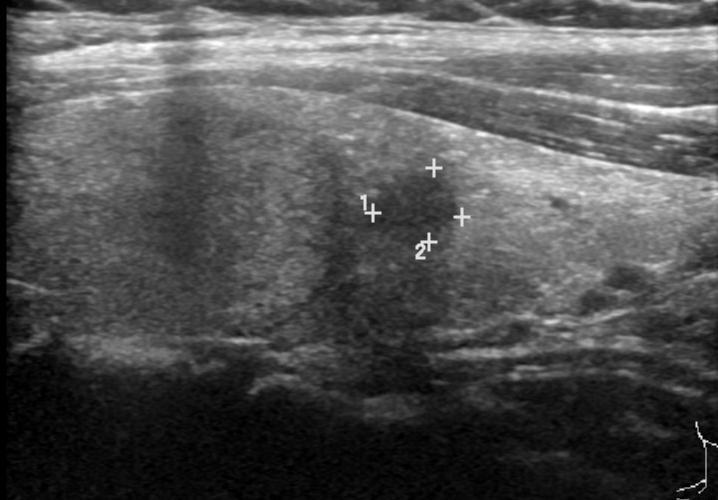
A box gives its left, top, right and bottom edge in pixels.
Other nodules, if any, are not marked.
This is a B-mode ultrasound image of the thyroid gland.
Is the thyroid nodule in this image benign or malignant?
Malignant.
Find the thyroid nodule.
At [370, 165, 460, 243].